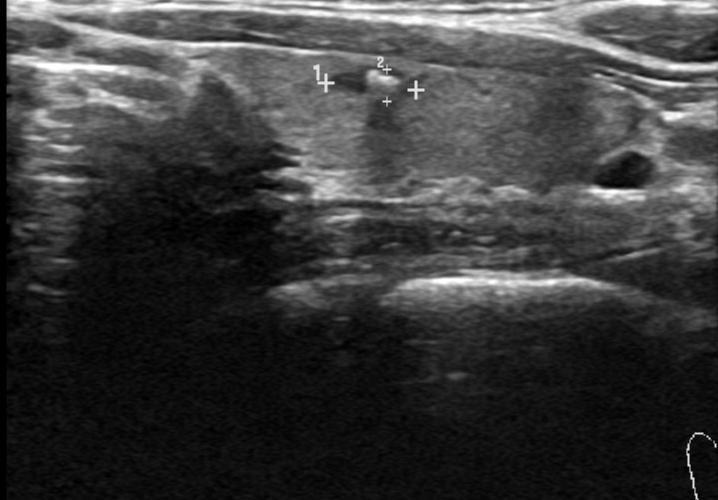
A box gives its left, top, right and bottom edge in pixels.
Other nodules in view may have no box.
B-mode ultrasound of the thyroid.
Biopsy-proven malignant nodule at [329, 55, 409, 107].